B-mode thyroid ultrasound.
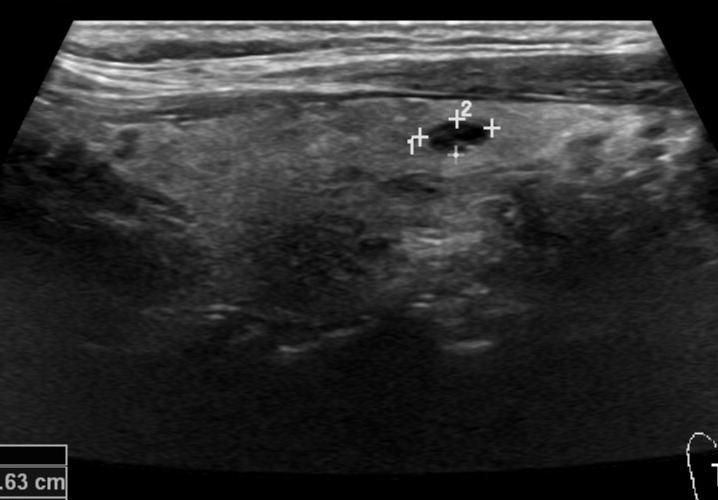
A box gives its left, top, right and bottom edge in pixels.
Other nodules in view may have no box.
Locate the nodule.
At [424, 118, 492, 158].
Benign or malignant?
Benign on biopsy.